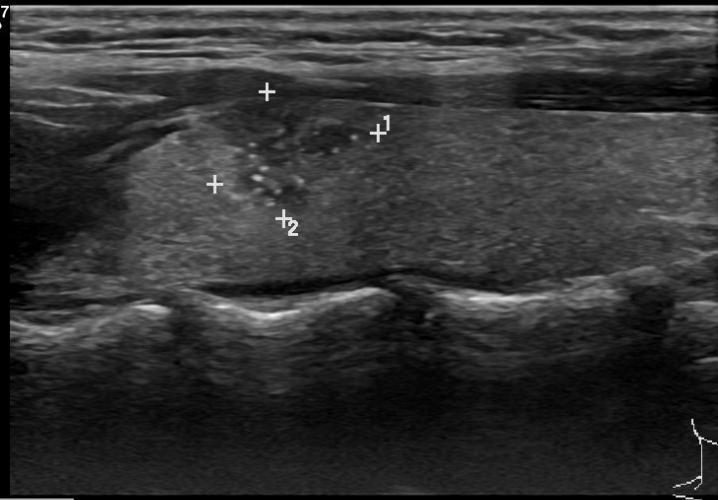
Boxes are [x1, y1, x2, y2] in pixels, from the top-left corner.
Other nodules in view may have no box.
B-mode thyroid ultrasound.
At [223, 102, 370, 210] there is a thyroid nodule that proved malignant on biopsy. It spans about a fifth of the image width.